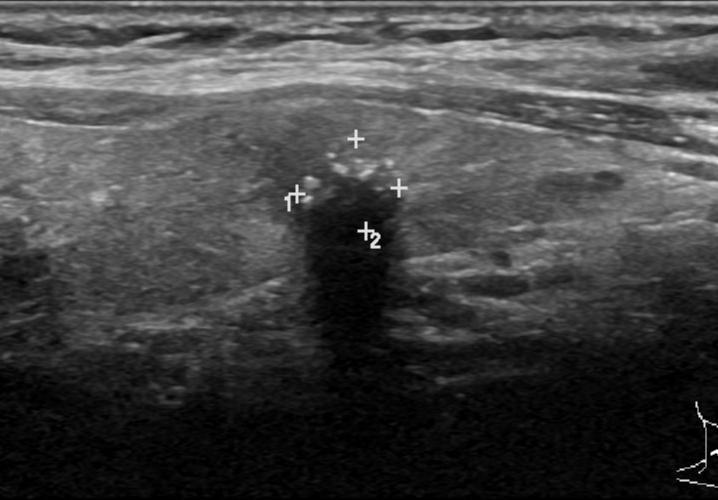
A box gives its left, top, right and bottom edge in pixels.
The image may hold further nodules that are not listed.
Neck ultrasound showing the thyroid, grey scale.
There is a thyroid nodule at [294, 140, 400, 228]. Biopsy confirmed a malignant nodule.